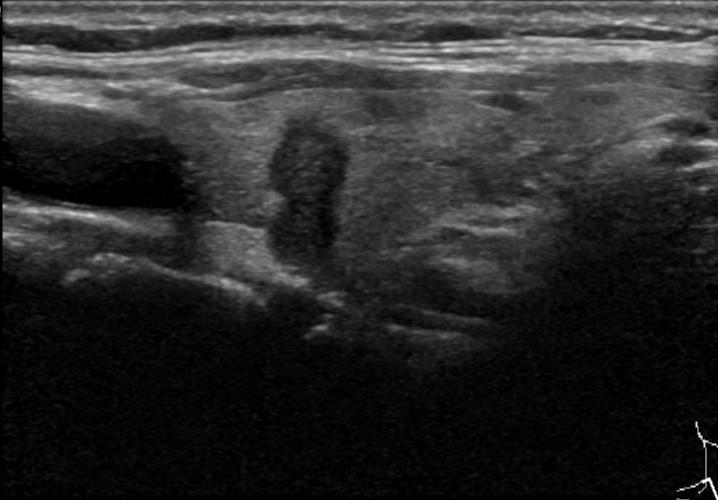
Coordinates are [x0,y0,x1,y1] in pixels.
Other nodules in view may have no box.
Ultrasound of the thyroid gland, two-dimensional grey-scale view.
{"nodules": [{"box": [260,111,357,284]}], "biopsy": "malignant"}